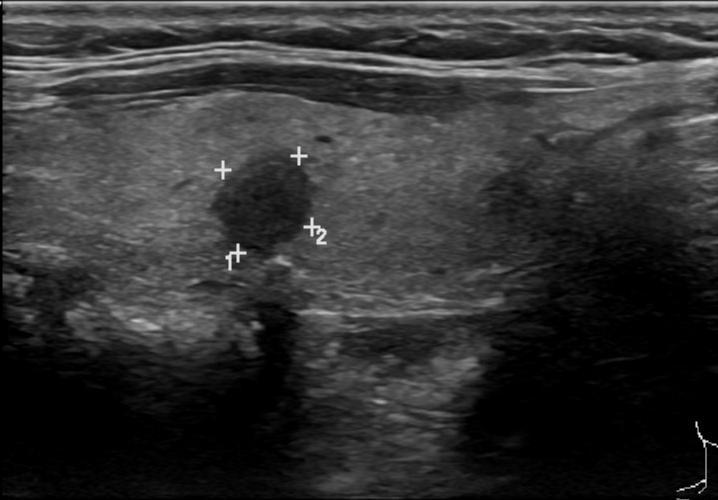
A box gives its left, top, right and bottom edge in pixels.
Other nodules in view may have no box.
Still image from a thyroid ultrasound examination.
Biopsy-proven malignant nodule at [205, 151, 321, 262].